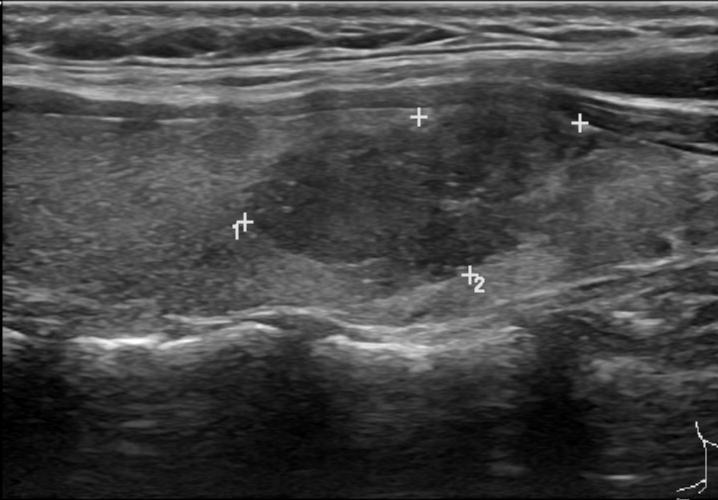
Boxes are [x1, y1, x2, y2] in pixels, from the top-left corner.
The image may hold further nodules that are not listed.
B-mode ultrasound of the thyroid.
Findings: There is a thyroid nodule at [257, 110, 595, 278]. Its width is about half of the image's.
Pathology: Malignant nodule.